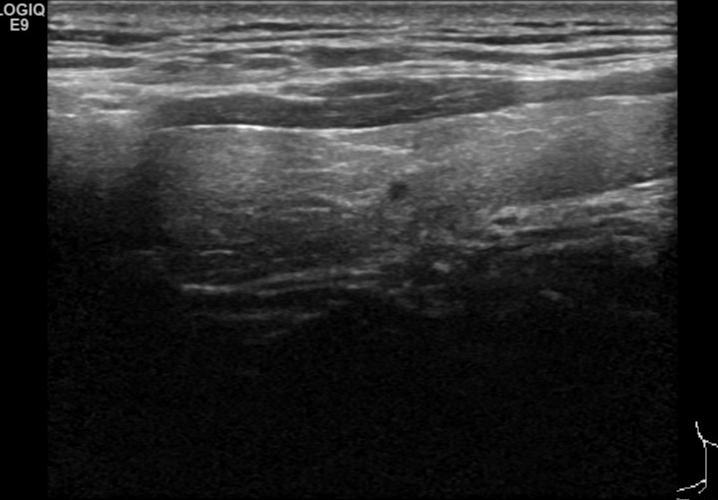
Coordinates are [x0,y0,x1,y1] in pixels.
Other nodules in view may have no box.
Neck ultrasound showing the thyroid, grey scale.
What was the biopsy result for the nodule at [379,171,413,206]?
Benign on biopsy.